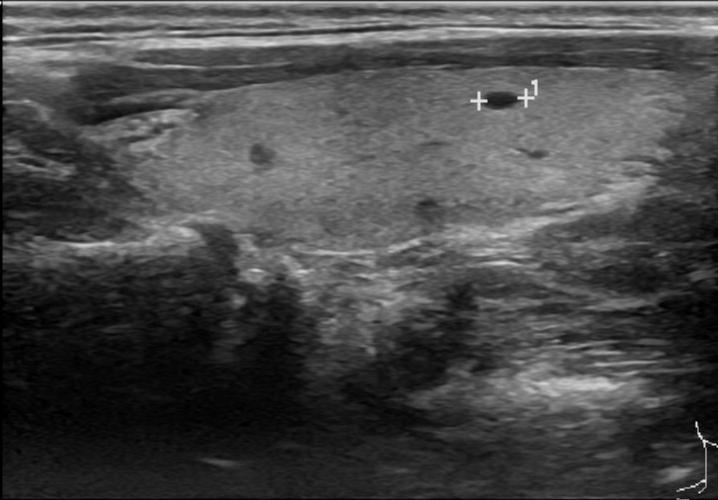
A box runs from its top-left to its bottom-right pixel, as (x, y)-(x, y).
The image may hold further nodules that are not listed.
Neck ultrasound showing the thyroid, grey scale.
A benign thyroid nodule, confirmed by biopsy, at (482, 81)-(519, 119).